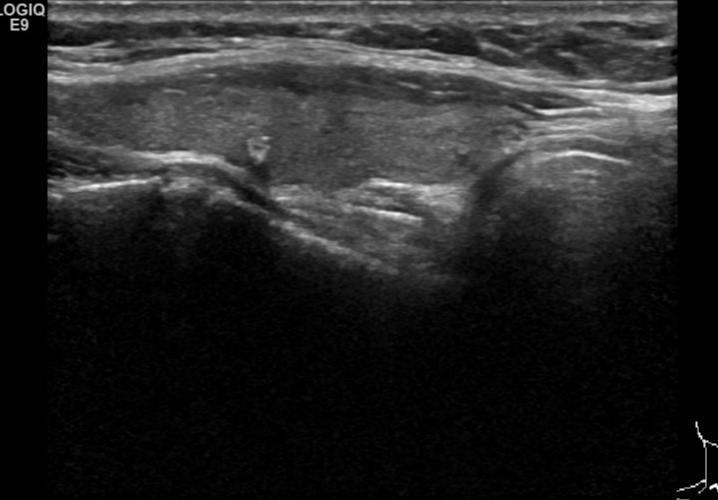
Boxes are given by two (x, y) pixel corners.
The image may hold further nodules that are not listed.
Grey-scale thyroid ultrasound image.
Pathology: benign
Location: (239, 127)-(279, 175)